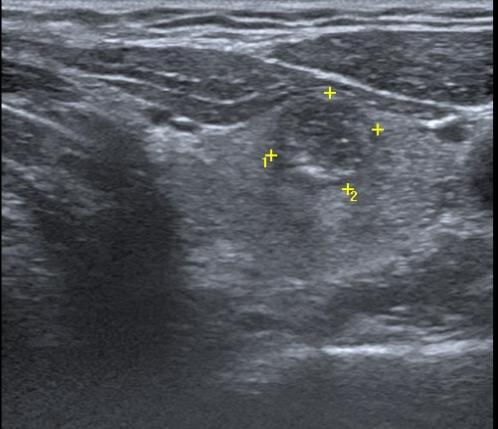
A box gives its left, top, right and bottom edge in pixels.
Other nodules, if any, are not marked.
Ultrasound of the thyroid gland, two-dimensional grey-scale view.
Finding: A nodule lies at [276, 94, 374, 184].
Outcome: Malignant.